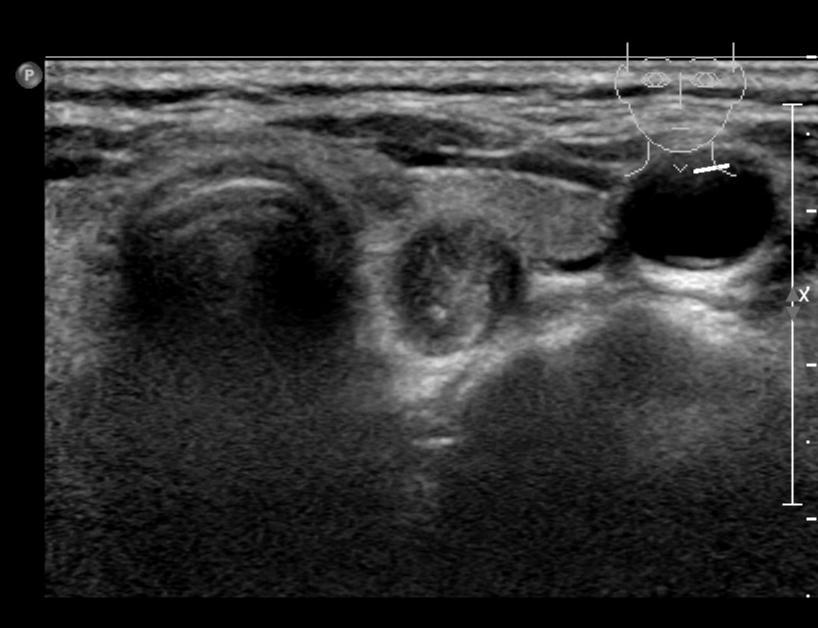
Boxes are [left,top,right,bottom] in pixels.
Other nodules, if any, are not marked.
Grey-scale thyroid ultrasound image.
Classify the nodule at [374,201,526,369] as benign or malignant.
It was malignant on biopsy.